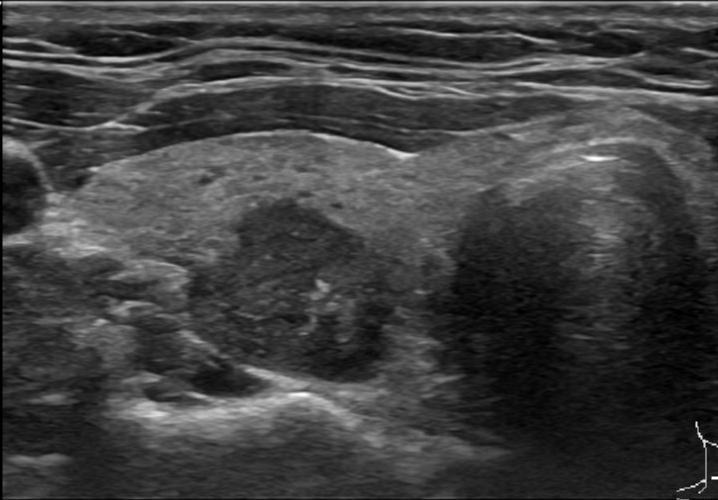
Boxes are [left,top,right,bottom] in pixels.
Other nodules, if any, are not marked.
Still image from a thyroid ultrasound examination.
{"nodules": [{"box": [189,191,405,385]}], "biopsy": "malignant"}